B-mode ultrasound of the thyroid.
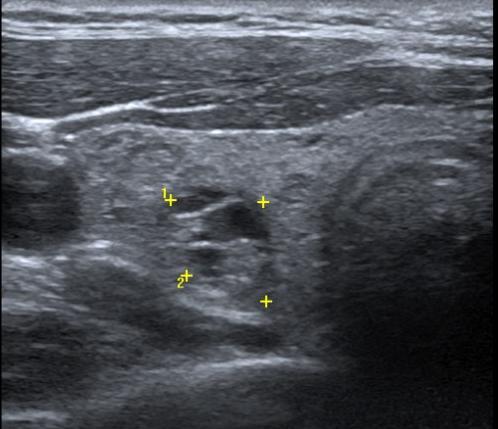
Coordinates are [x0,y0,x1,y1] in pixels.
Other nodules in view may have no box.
{"nodules": [{"box": [176,184,272,298]}], "biopsy": "benign"}